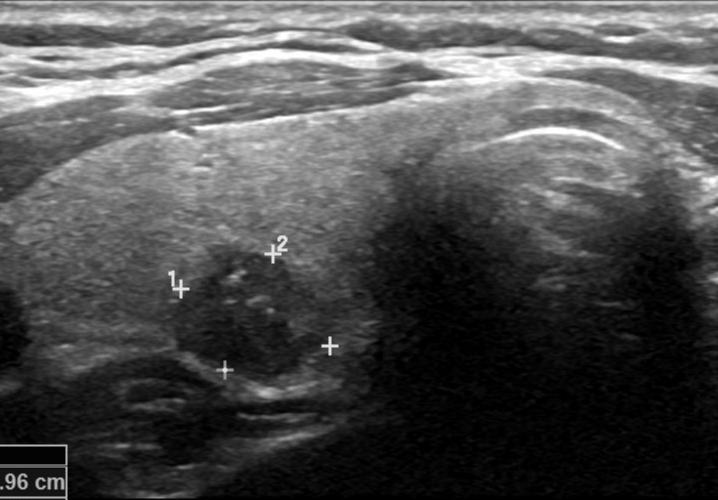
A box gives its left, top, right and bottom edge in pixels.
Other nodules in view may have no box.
Thyroid sonogram, B-mode.
{"nodules": [{"box": [168, 255, 316, 381]}], "biopsy": "malignant"}